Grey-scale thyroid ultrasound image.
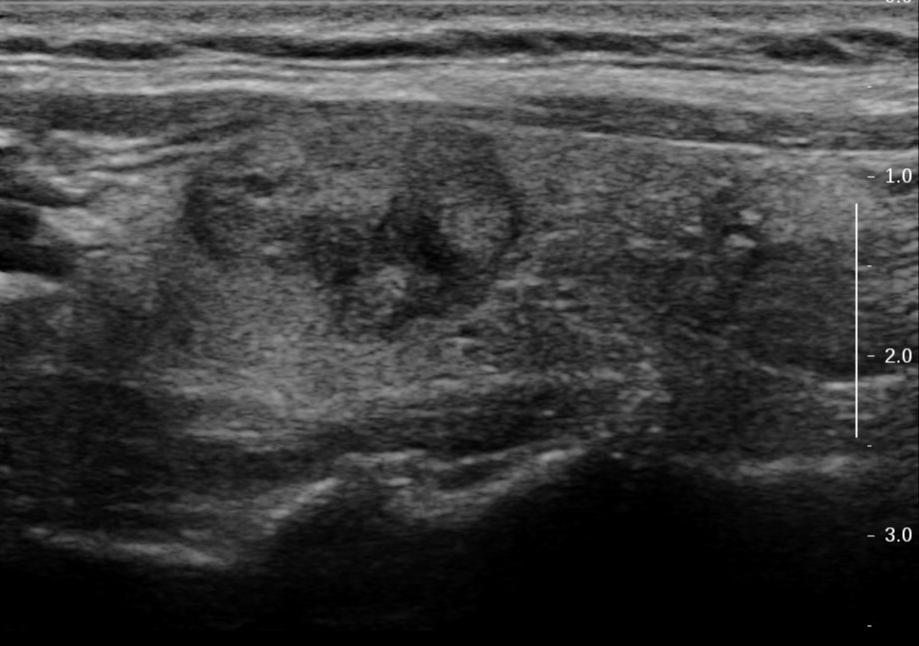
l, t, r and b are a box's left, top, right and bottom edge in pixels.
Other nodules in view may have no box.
FINDINGS
A thyroid nodule is seen at (l=183, t=105, r=540, b=357).
BIOPSY
Malignant.